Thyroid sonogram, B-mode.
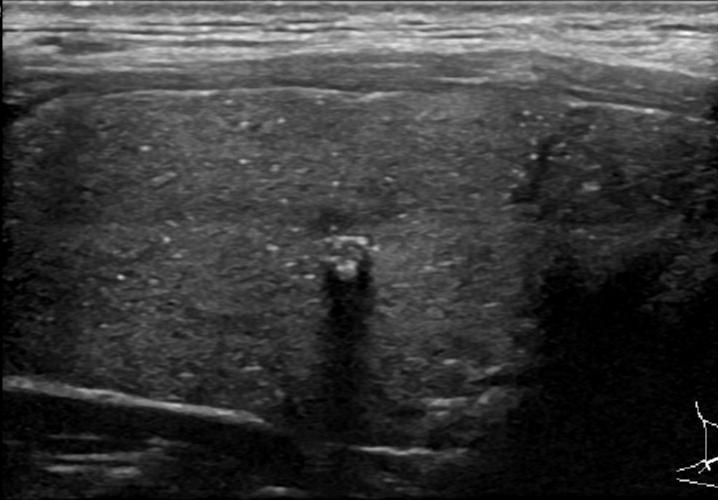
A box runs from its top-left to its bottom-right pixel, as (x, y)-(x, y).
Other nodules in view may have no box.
FINDINGS
There is a thyroid nodule at (308, 217)-(377, 289).
BIOPSY
Malignant nodule.